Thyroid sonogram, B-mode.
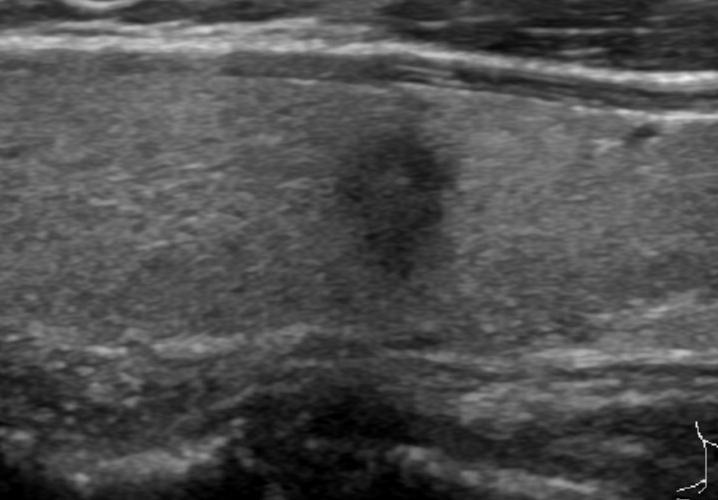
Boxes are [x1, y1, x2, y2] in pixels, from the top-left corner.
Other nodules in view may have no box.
FINDINGS
A thyroid nodule is seen at [326, 126, 464, 266]. Its width is about a fifth of the image's.
BIOPSY
Malignant.